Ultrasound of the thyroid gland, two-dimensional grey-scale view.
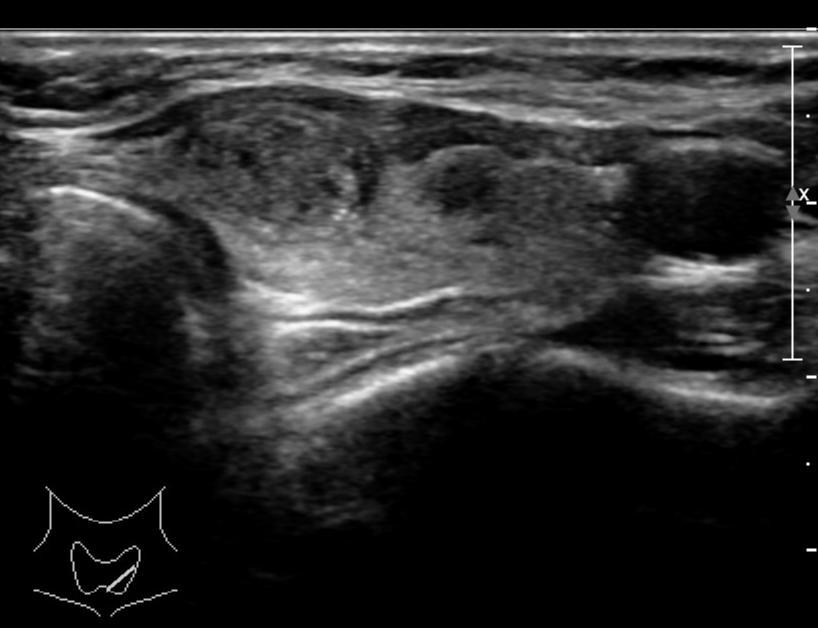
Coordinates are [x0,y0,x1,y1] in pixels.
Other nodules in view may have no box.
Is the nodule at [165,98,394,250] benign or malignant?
Malignant on biopsy.